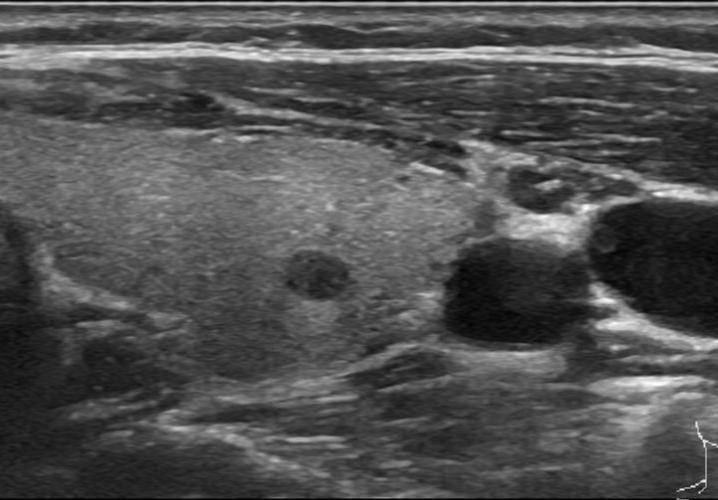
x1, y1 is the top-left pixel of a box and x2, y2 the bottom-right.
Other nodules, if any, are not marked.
B-mode ultrasound of the thyroid.
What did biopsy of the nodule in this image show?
Biopsy showed a benign nodule.
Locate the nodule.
At (x1=276 y1=237 x2=353 y2=300).